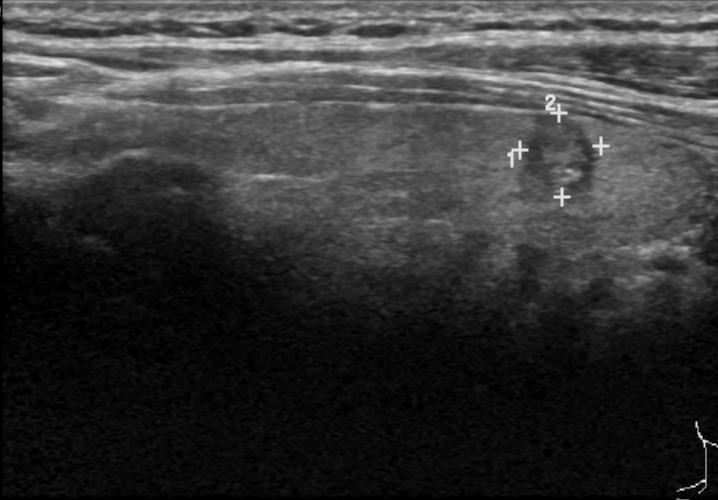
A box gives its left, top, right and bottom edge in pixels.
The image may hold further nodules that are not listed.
Neck ultrasound showing the thyroid, grey scale.
A thyroid nodule occupies [518, 114, 598, 196]. Biopsy confirmed a malignant nodule.